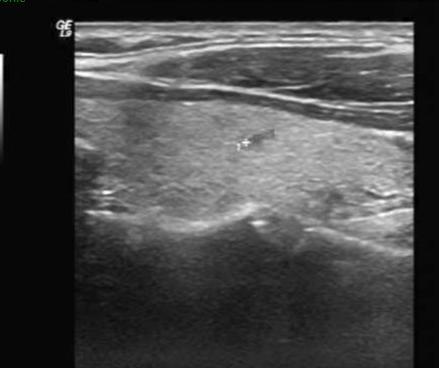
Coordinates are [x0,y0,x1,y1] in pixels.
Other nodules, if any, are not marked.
Thyroid sonogram, B-mode.
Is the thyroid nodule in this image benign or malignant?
Benign on biopsy.
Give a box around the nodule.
[246,124,278,147]